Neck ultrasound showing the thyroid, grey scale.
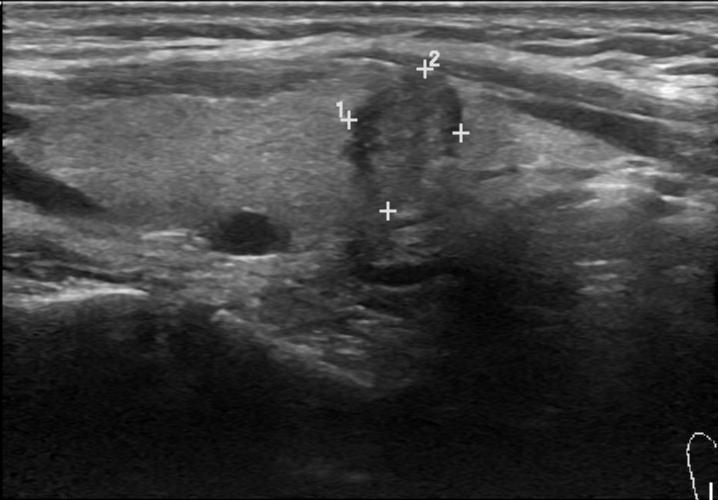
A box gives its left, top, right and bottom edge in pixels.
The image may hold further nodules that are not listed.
Nodule: [340, 61, 464, 202]
Biopsy result: malignant